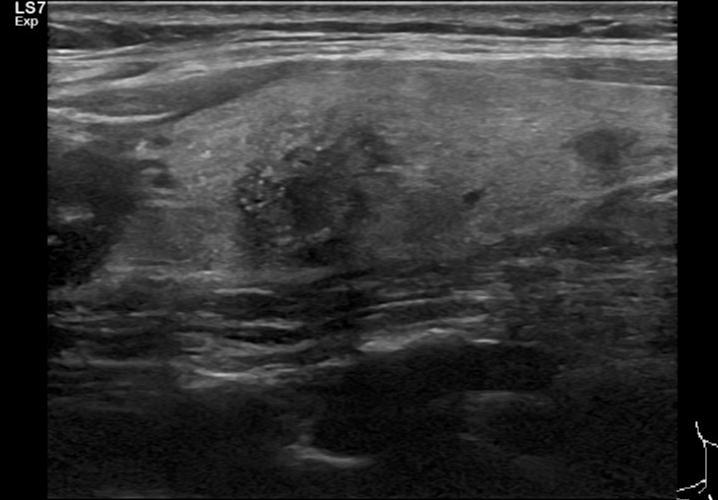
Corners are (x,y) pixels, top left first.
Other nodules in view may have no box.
B-mode ultrasound of the thyroid.
Malignant nodule (biopsy-confirmed): (225,114) to (397,265). Its width is about a quarter of the image's.